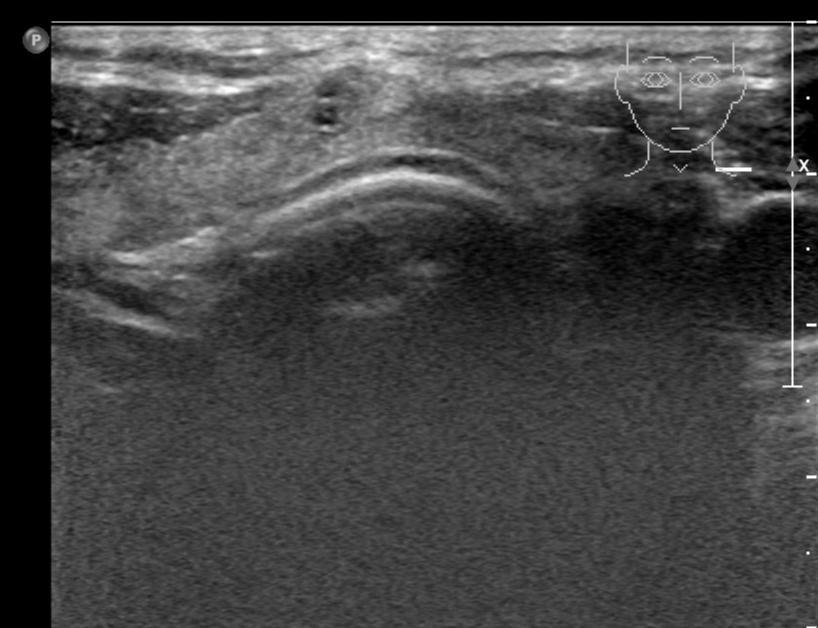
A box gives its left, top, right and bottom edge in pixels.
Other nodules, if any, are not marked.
Neck ultrasound showing the thyroid, grey scale.
Pathology: benign
Location: [247, 59, 432, 143]